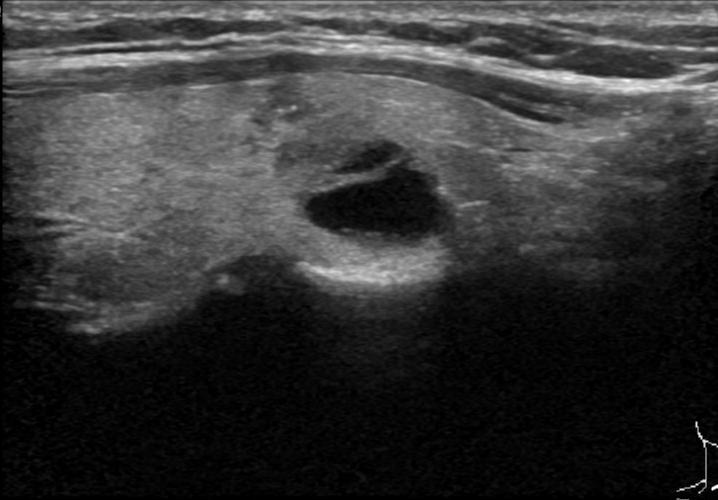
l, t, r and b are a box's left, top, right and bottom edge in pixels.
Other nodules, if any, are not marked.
B-mode thyroid ultrasound.
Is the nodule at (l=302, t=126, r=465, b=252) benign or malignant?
Benign on biopsy.